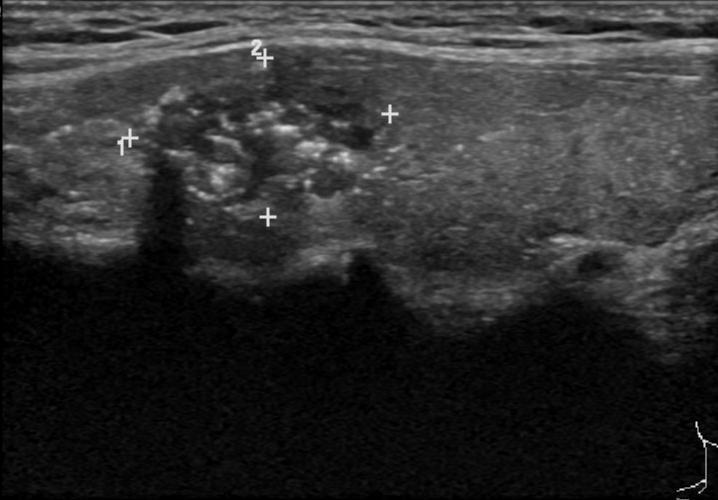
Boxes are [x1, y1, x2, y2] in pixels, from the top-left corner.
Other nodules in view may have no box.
B-mode ultrasound of the thyroid.
Ultrasound: There is a thyroid nodule at [132, 61, 406, 223].
Biopsy: Malignant.